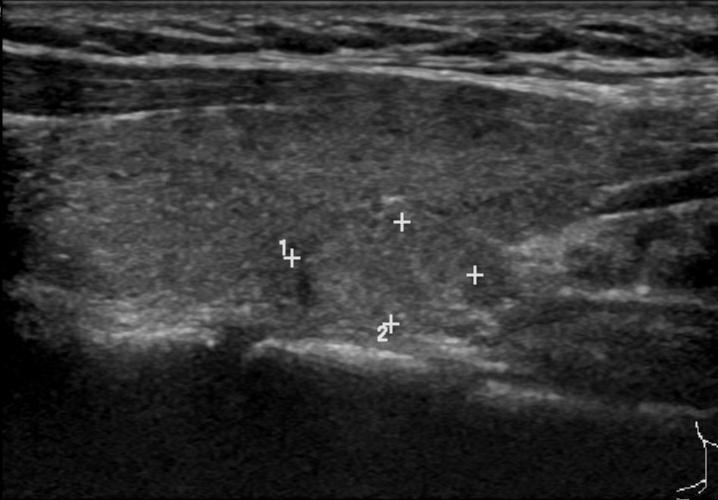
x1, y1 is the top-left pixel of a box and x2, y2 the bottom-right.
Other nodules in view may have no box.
This is a B-mode ultrasound image of the thyroid gland.
Ultrasound: A thyroid nodule occupies (x1=301 y1=214 x2=478 y2=324).
Biopsy: Benign.